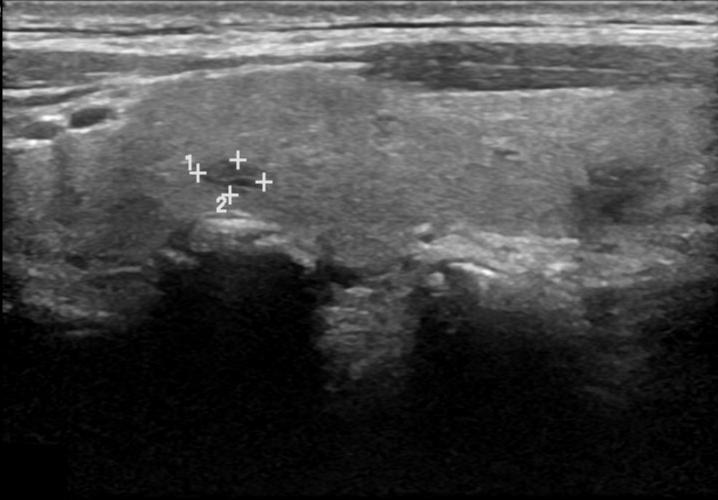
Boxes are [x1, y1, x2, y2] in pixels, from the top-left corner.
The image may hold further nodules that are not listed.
B-mode ultrasound of the thyroid.
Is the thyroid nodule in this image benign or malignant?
It was benign on biopsy.
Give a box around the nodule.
The nodule is at [198, 156, 268, 195].